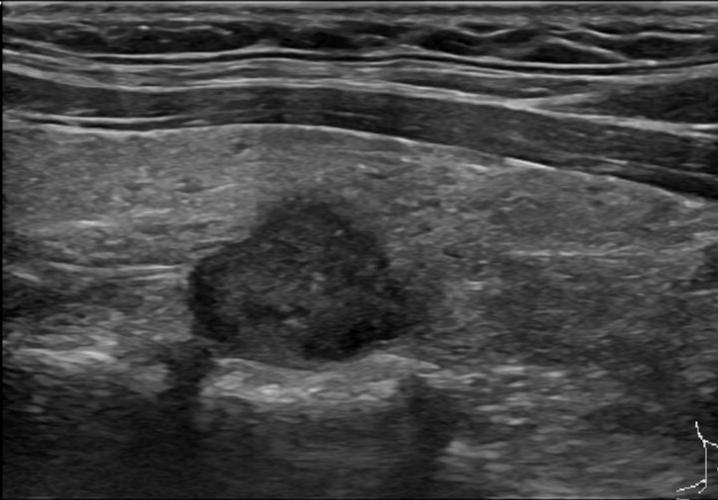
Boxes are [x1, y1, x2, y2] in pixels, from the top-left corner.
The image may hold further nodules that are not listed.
Ultrasound of the thyroid gland, two-dimensional grey-scale view.
A thyroid nodule occupies [173, 183, 445, 372]. Its width is about two fifths of the image's. Biopsy confirmed a malignant nodule.